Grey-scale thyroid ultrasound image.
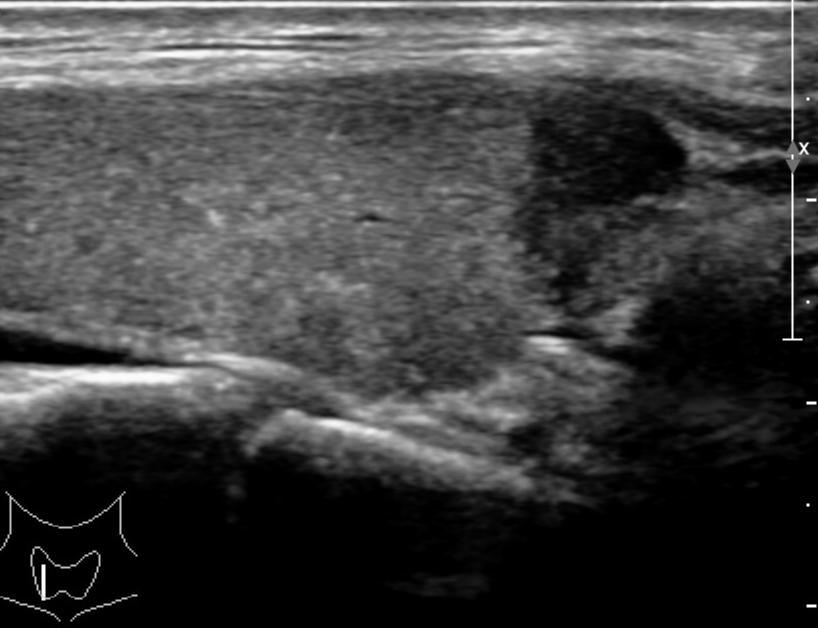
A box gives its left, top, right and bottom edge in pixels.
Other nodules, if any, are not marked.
A thyroid nodule is seen at [506, 82, 695, 296]. The biopsy-confirmed diagnosis is malignant.